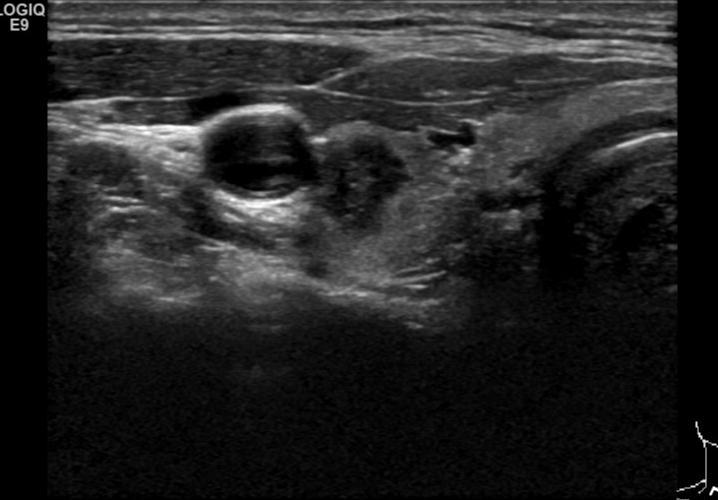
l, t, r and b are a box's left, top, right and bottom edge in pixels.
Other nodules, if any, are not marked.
B-mode thyroid ultrasound.
At (l=308, t=121, r=410, b=254) there is a thyroid nodule that proved malignant on biopsy.